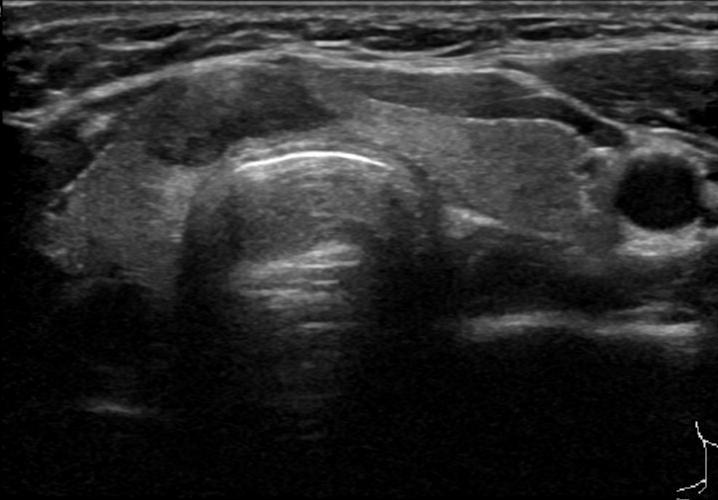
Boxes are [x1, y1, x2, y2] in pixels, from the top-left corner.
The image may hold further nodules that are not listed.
B-mode ultrasound of the thyroid.
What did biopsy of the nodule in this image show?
Malignant on biopsy.
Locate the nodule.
At [142, 71, 341, 177].